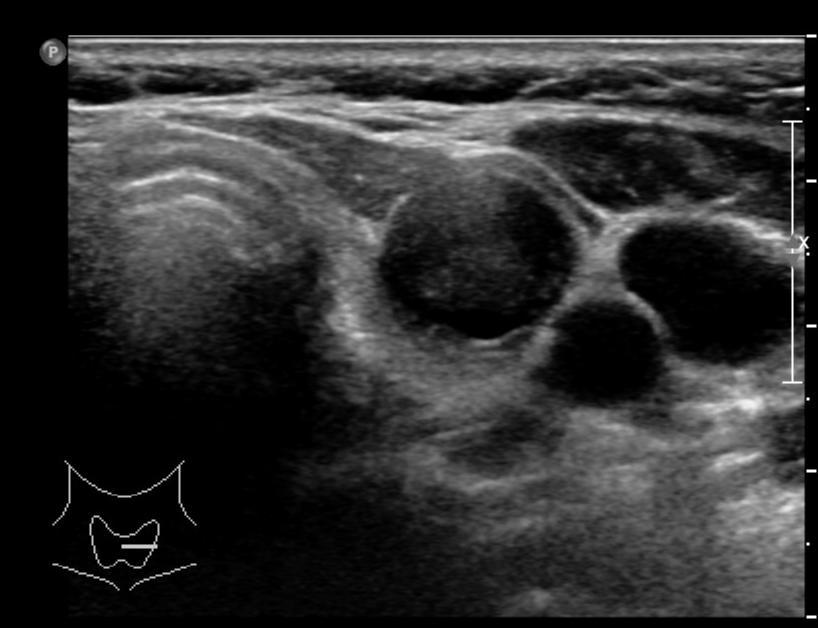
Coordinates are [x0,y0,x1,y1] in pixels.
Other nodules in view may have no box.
Grey-scale thyroid ultrasound image.
Biopsy result: benign
Nodule: [363,167,584,356]